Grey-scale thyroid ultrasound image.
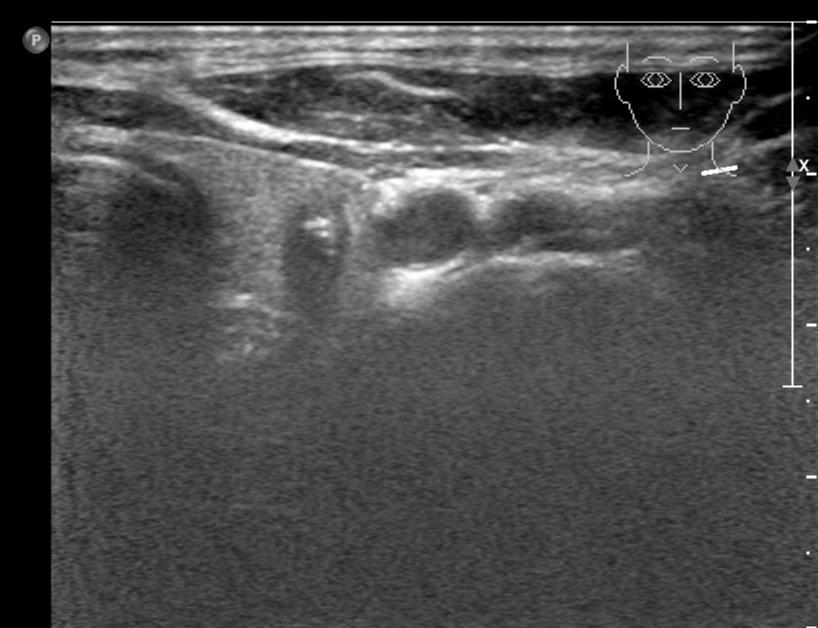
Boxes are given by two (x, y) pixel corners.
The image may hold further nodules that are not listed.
A malignant thyroid nodule, confirmed by biopsy, at (283, 190)-(355, 294).